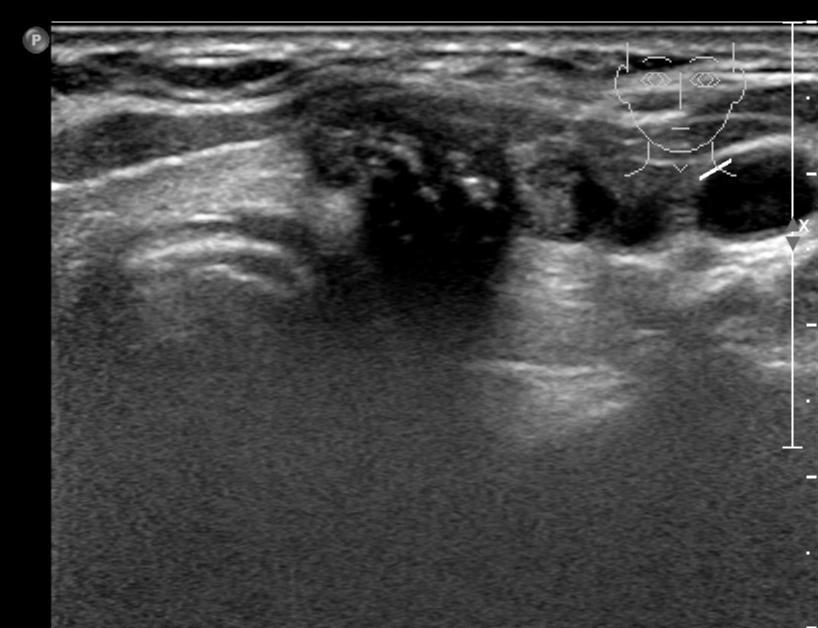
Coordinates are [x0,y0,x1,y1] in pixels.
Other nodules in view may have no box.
Neck ultrasound showing the thyroid, grey scale.
FINDINGS
There is a thyroid nodule at [297,92,546,272].
BIOPSY
Malignant.